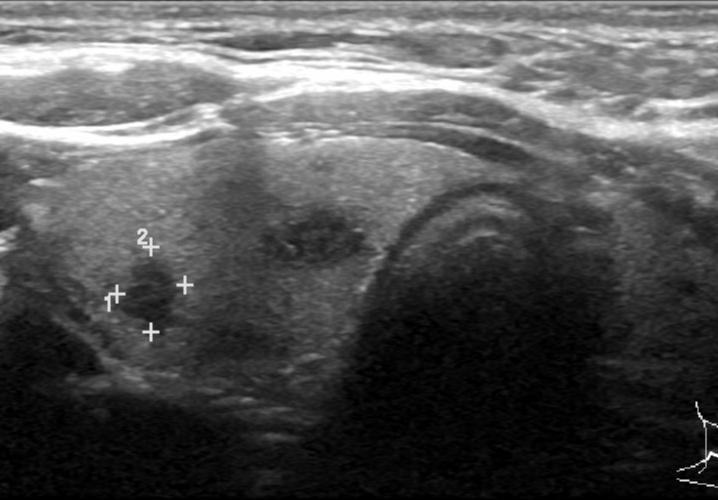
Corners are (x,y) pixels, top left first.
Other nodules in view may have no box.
Ultrasound of the thyroid gland, two-dimensional grey-scale view.
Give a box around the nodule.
At (117,256) to (177,331).
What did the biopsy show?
Biopsy showed a malignant nodule.